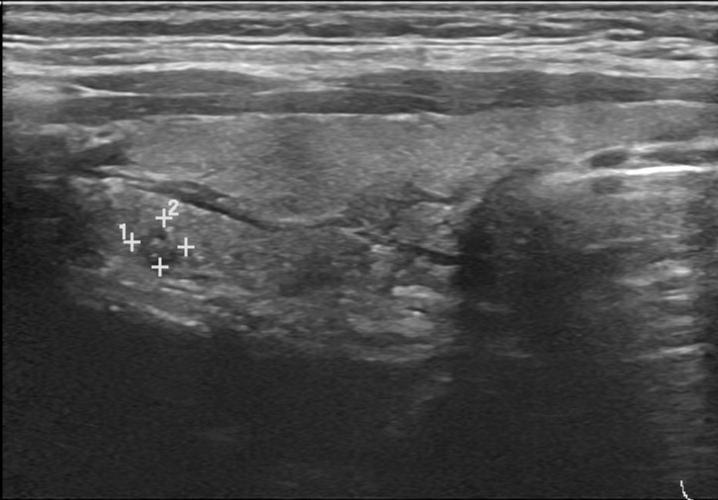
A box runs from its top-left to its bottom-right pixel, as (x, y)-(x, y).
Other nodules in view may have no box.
This is a B-mode ultrasound image of the thyroid gland.
Nodule: (142, 224)-(180, 262)
Biopsy result: malignant